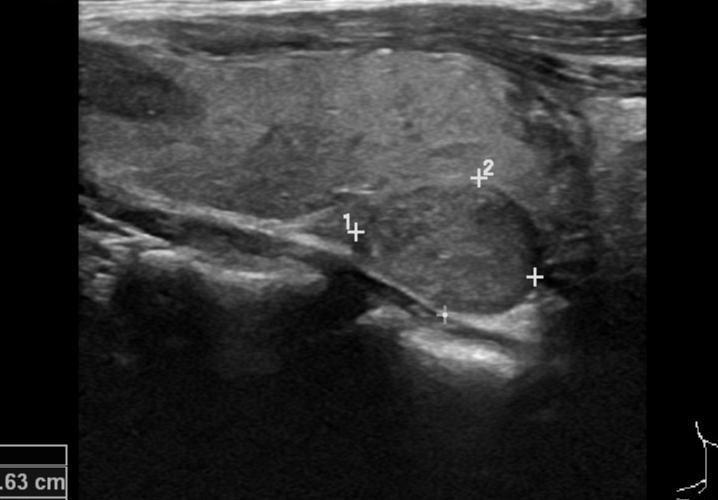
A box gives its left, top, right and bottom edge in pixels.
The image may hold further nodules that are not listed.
Grey-scale thyroid ultrasound image.
Biopsy-proven benign nodule at [356, 172, 539, 312]. It spans about a quarter of the image width.